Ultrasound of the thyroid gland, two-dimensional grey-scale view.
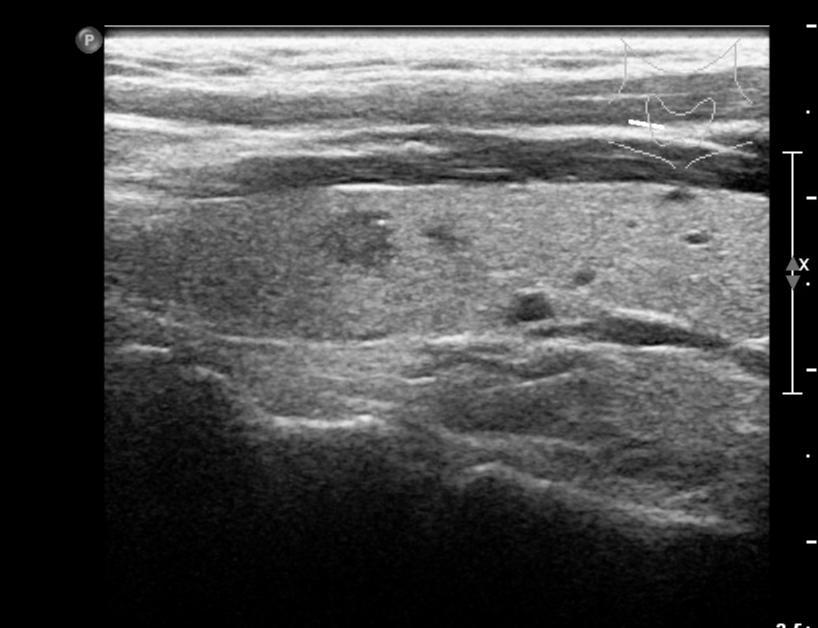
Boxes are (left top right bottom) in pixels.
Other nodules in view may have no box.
Location: (319 207 411 284)
Pathology: malignant